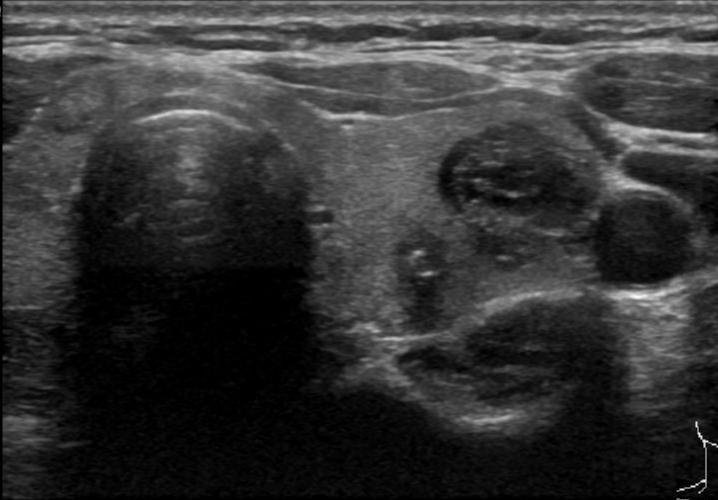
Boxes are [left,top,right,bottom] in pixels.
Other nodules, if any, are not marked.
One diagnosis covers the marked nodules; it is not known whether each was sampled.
This is a B-mode ultrasound image of the thyroid gland.
Two nodules are marked, from left to right: [384,223,450,315]; [425,106,603,267]. The diagnosis recorded for this image is malignant.